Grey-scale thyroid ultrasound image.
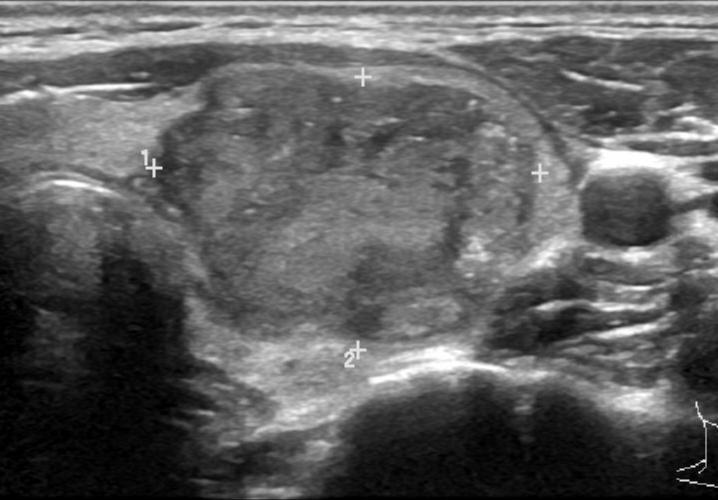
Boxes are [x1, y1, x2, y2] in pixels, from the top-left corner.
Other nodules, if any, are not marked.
Finding: Thyroid nodule at [147, 71, 538, 348].
Outcome: Malignant.